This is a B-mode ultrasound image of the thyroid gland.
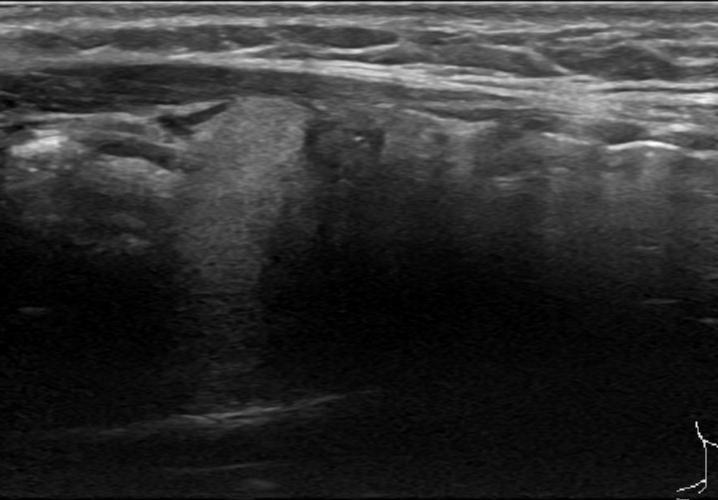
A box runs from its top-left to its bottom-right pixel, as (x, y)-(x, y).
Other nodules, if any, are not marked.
Biopsy result: malignant
Nodule: (289, 96)-(396, 184)